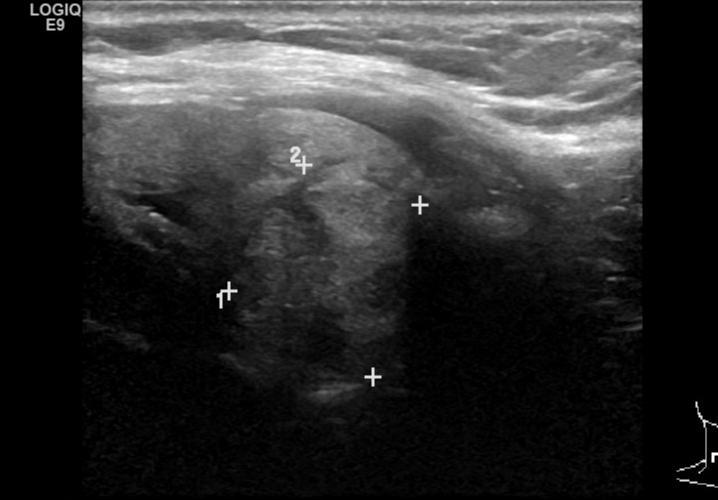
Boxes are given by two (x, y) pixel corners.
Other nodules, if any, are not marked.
Still image from a thyroid ultrasound examination.
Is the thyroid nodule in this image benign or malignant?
Malignant on biopsy.
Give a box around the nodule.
The nodule is at (229, 166)-(410, 367).